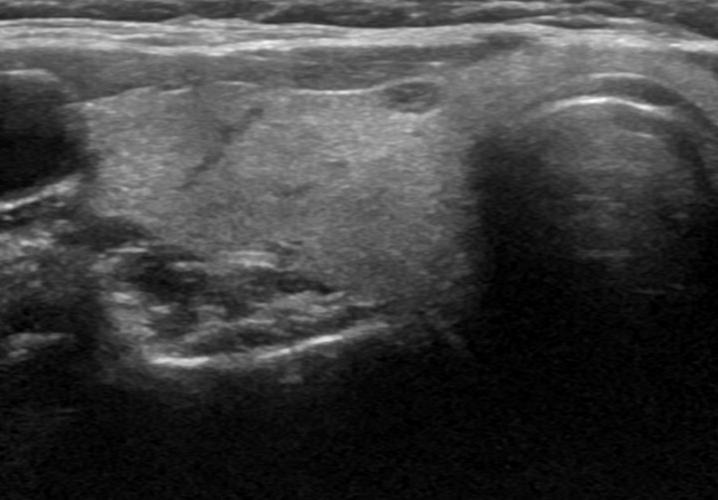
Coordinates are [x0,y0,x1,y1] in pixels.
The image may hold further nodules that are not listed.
B-mode thyroid ultrasound.
{"nodules": [{"box": [382,81,442,118]}], "biopsy": "benign"}